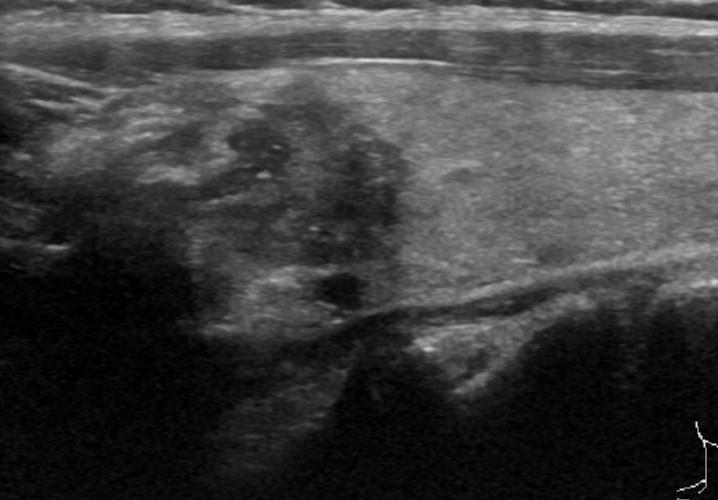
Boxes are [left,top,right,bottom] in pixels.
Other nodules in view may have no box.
Ultrasound of the thyroid gland, two-dimensional grey-scale view.
nodule box: [195,67,425,280]
biopsy: malignant